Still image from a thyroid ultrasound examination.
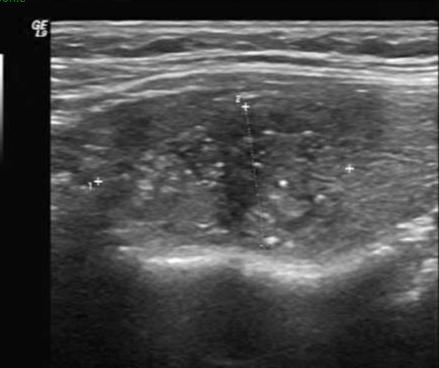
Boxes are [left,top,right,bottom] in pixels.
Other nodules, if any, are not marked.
Findings: Thyroid nodule at [107,99,348,240]. It spans about half of the image width.
Pathology: Malignant nodule.